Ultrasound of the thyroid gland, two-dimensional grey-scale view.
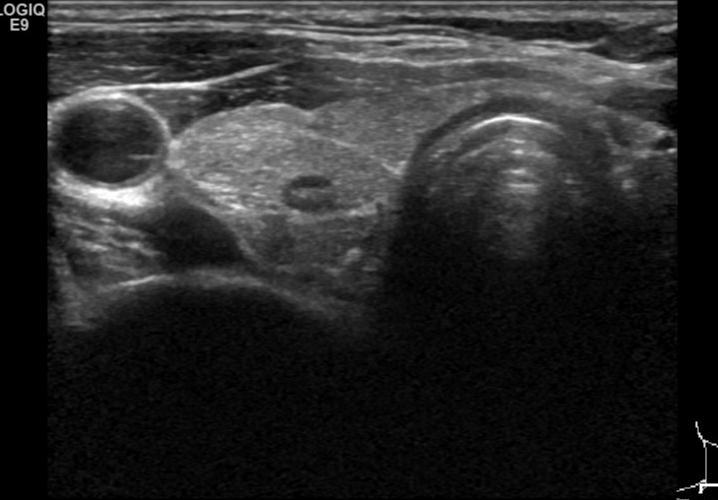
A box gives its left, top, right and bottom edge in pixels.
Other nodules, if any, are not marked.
{"nodules": [{"box": [274, 171, 337, 212]}], "biopsy": "benign"}